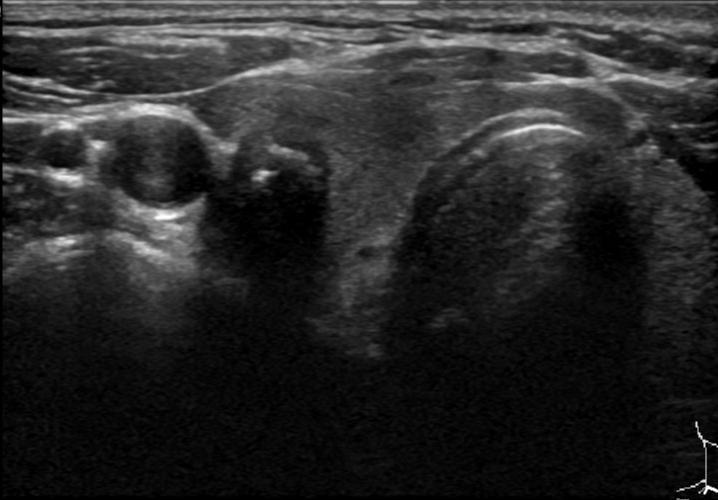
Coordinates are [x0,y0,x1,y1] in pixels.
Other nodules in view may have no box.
Still image from a thyroid ultrasound examination.
{"nodules": [{"box": [224,125,339,259]}], "biopsy": "malignant"}